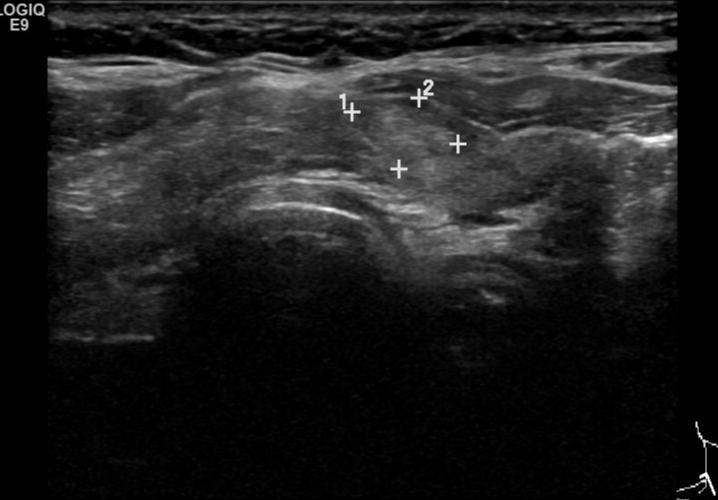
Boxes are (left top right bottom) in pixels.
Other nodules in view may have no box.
Still image from a thyroid ultrasound examination.
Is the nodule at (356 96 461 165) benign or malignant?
Biopsy showed a benign nodule.